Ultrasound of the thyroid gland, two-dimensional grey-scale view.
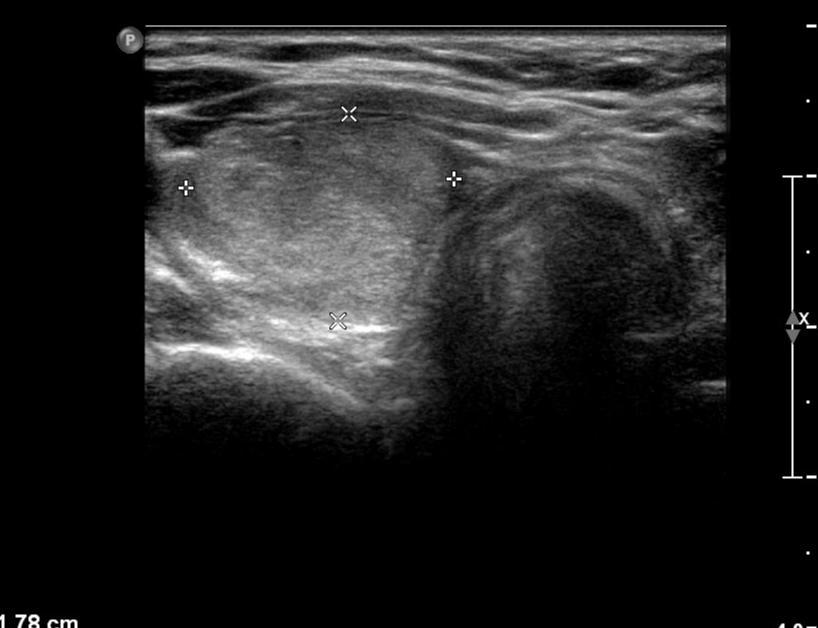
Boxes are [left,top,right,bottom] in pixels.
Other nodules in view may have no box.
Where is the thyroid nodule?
At [180,103,445,331].
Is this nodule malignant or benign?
Biopsy showed a benign nodule.